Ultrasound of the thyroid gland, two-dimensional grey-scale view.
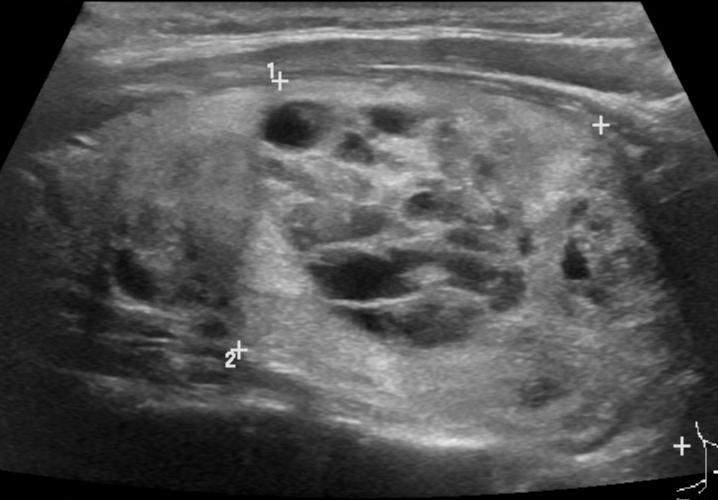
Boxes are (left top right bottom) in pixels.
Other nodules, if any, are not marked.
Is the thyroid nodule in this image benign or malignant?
Benign on biopsy.
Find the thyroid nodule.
(255 79 635 428)